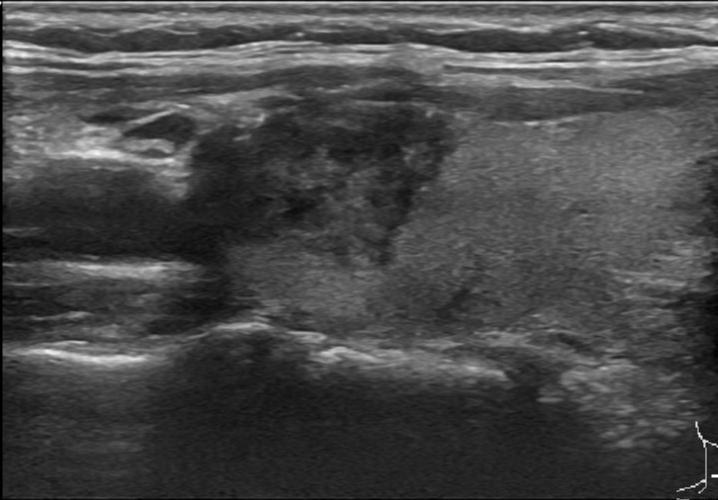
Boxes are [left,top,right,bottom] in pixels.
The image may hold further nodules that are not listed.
Still image from a thyroid ultrasound examination.
Malignant nodule (biopsy-confirmed): [172,82,470,276].